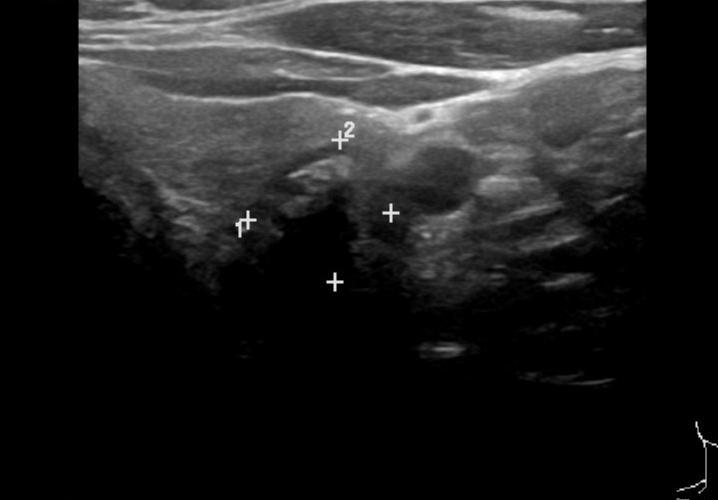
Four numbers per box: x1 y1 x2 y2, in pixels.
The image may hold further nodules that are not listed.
Still image from a thyroid ultrasound examination.
Finding: A thyroid nodule occupies (252 142 382 275).
Outcome: Malignant nodule.